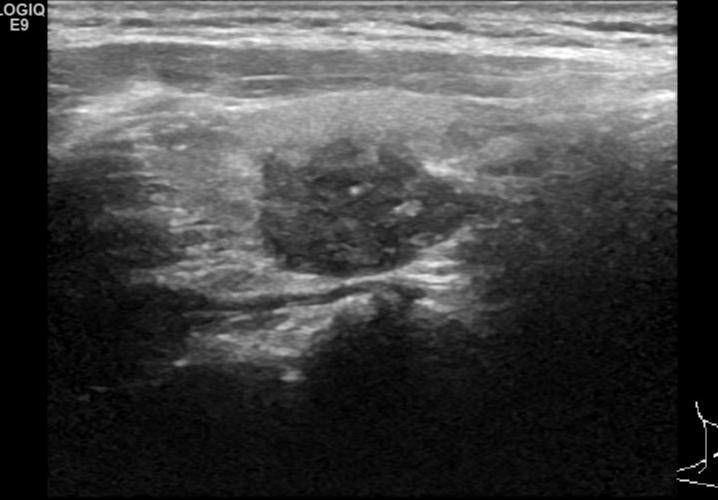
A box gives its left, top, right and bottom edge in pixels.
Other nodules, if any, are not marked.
B-mode thyroid ultrasound.
{"nodules": [{"box": [247, 130, 489, 282]}], "biopsy": "malignant"}